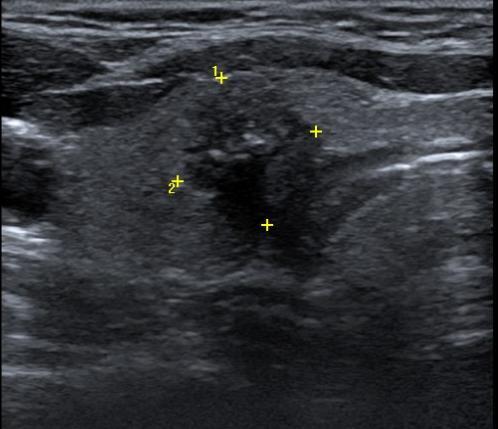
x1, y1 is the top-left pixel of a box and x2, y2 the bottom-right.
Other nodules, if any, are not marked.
Neck ultrasound showing the thyroid, grey scale.
Nodule: (x1=185 y1=83 x2=317 y2=222)
Biopsy result: malignant